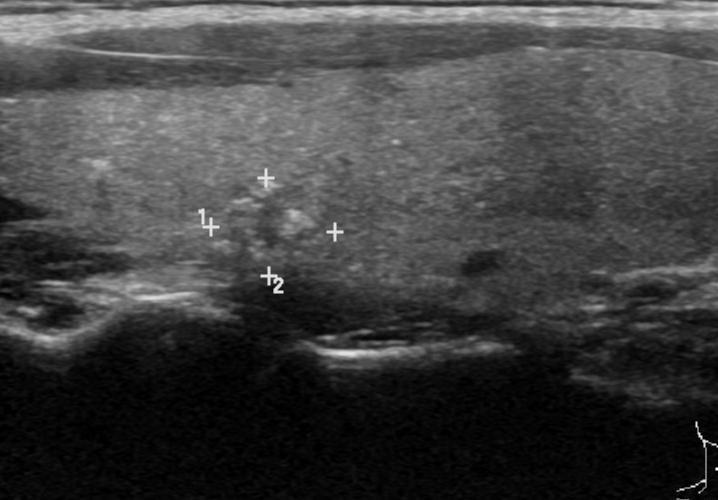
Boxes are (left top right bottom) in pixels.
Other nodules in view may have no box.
Ultrasound of the thyroid gland, two-dimensional grey-scale view.
FINDINGS
A thyroid nodule occupies (215 180 325 270).
BIOPSY
Malignant.